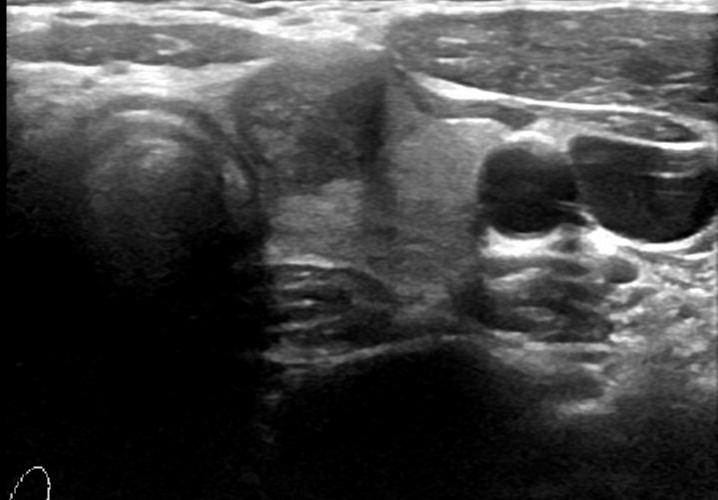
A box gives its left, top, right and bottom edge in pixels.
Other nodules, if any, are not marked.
Thyroid sonogram, B-mode.
Ultrasound: A thyroid nodule is seen at [219, 53, 402, 203].
Biopsy: Malignant.